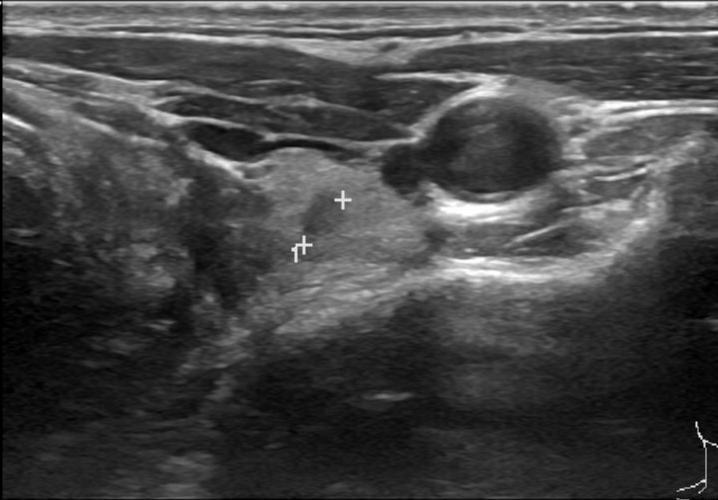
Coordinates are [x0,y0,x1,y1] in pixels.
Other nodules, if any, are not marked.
Ultrasound of the thyroid gland, two-dimensional grey-scale view.
Finding: Thyroid nodule at [299,189,353,242].
Outcome: Malignant.